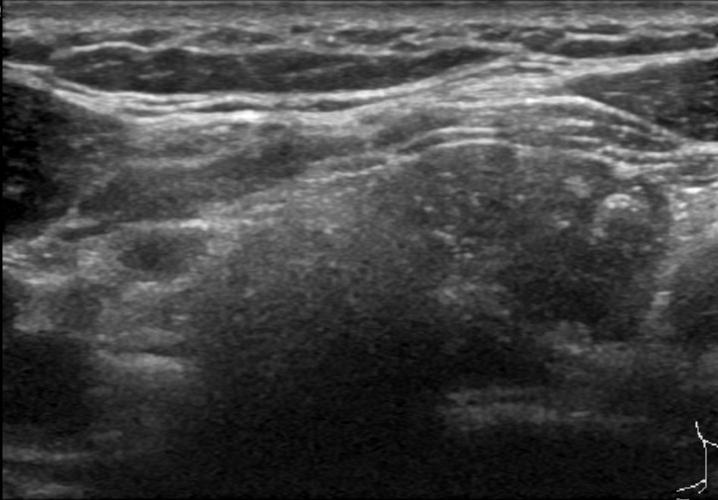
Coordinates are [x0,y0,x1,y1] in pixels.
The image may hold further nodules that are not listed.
This is a B-mode ultrasound image of the thyroid gland.
Finding: Thyroid nodule at [402,138,678,358].
Outcome: Malignant nodule.